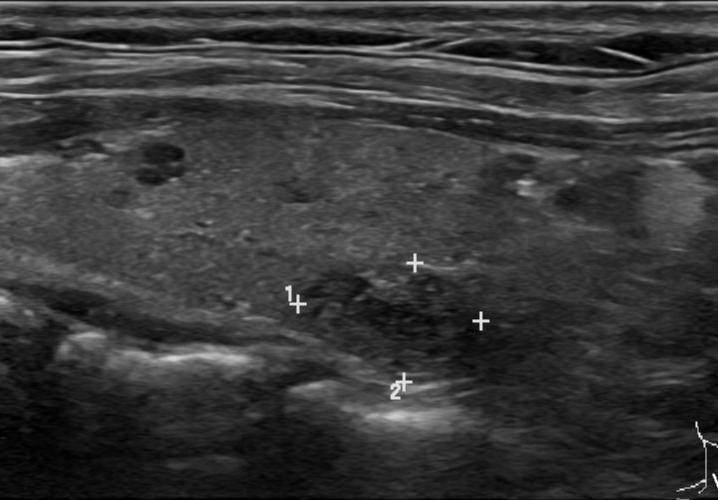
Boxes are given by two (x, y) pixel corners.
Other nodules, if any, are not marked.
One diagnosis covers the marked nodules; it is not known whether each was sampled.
B-mode ultrasound of the thyroid.
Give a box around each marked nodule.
(130, 137)-(189, 194); (305, 264)-(477, 369) (left to right).
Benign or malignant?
One diagnosis is recorded for this image: benign.